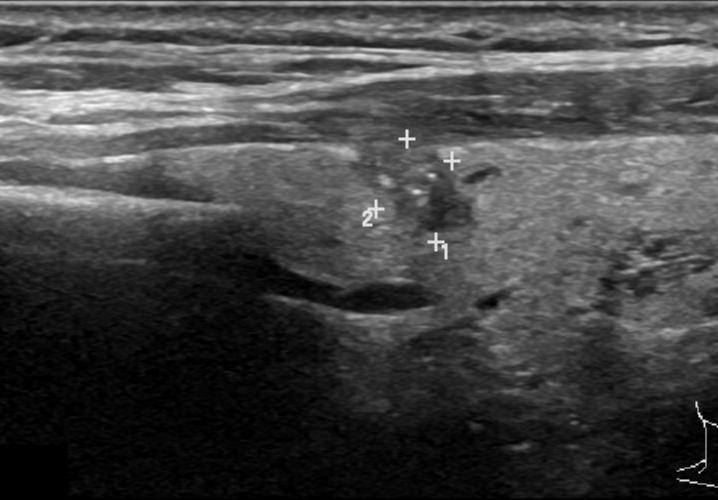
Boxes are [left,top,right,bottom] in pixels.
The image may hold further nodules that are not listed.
B-mode ultrasound of the thyroid.
FINDINGS
There is a thyroid nodule at [350,137,454,234].
BIOPSY
Malignant nodule.